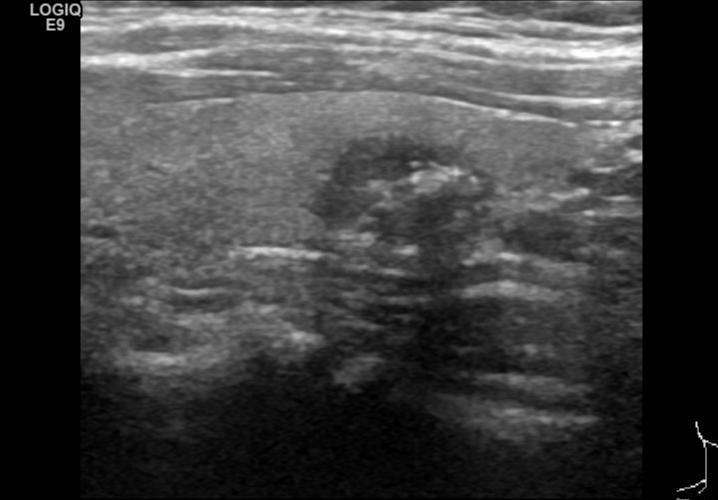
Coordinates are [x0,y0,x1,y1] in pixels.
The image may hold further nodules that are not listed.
Neck ultrasound showing the thyroid, grey scale.
A thyroid nodule is seen at [308,123,487,251]. It was malignant on biopsy.